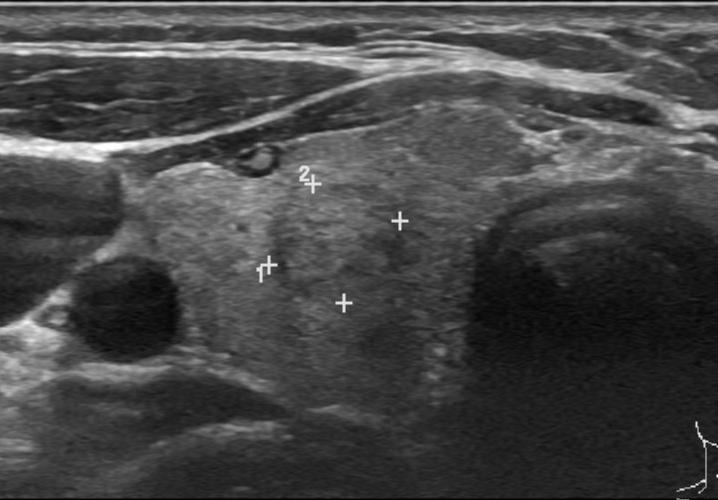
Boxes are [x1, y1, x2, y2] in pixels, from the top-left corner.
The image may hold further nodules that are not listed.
B-mode thyroid ultrasound.
{"nodules": [{"box": [270, 185, 395, 297]}], "biopsy": "benign"}